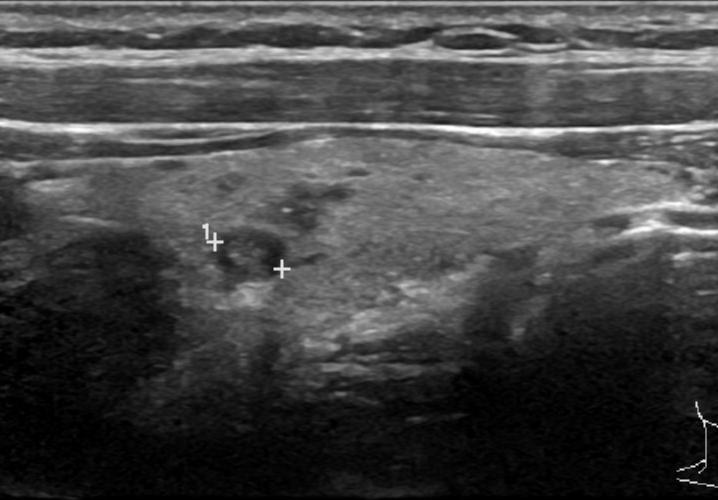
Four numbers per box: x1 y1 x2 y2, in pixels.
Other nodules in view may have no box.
Ultrasound of the thyroid gland, two-dimensional grey-scale view.
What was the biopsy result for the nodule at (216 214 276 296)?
Biopsy showed a benign nodule.